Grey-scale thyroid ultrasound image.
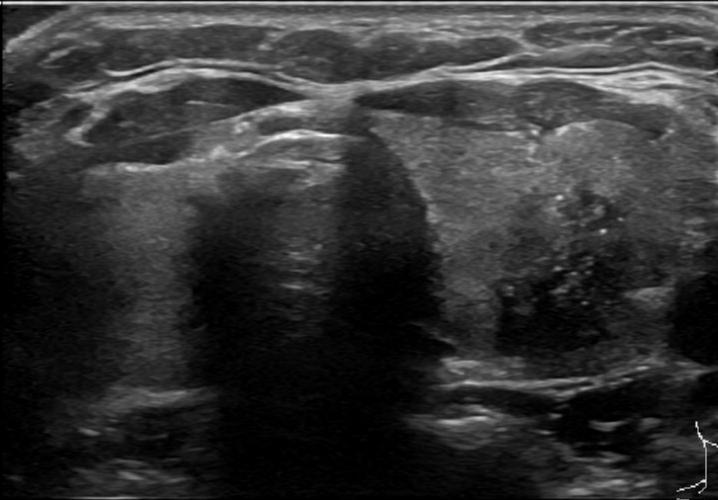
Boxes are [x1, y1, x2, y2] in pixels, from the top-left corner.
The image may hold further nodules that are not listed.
{"nodules": [{"box": [488, 170, 650, 363]}], "biopsy": "malignant"}